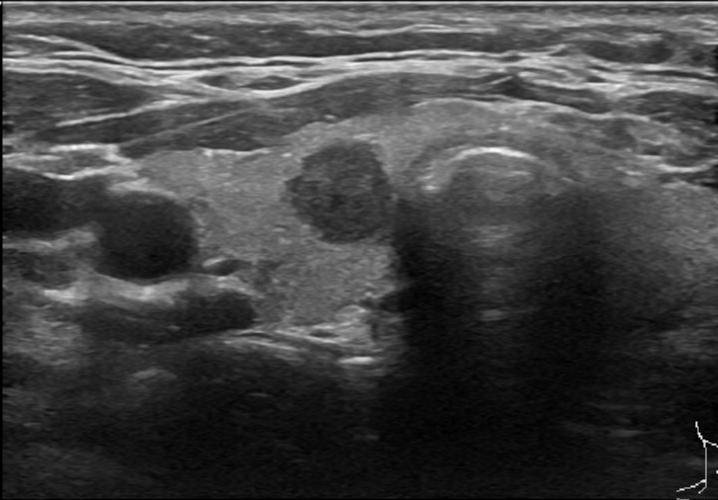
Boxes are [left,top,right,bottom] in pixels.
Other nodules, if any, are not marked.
Thyroid sonogram, B-mode.
Finding: A thyroid nodule is seen at [283,127,405,254].
Outcome: Malignant.